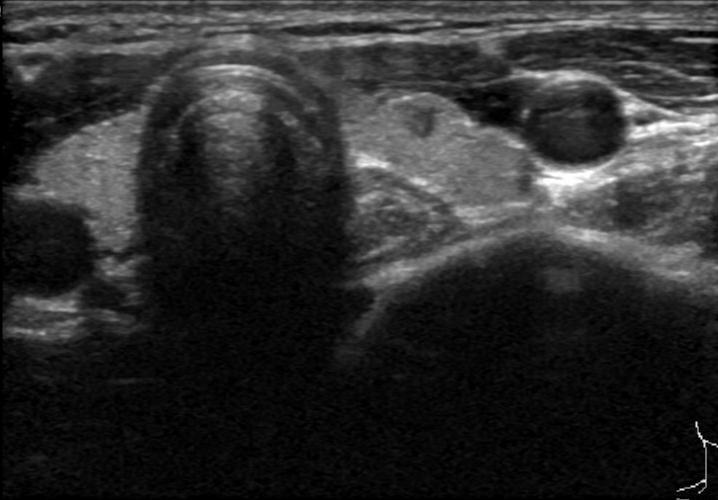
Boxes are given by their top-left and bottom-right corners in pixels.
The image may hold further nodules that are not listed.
Grey-scale thyroid ultrasound image.
A benign thyroid nodule, confirmed by biopsy, at (393,95) to (446,151).